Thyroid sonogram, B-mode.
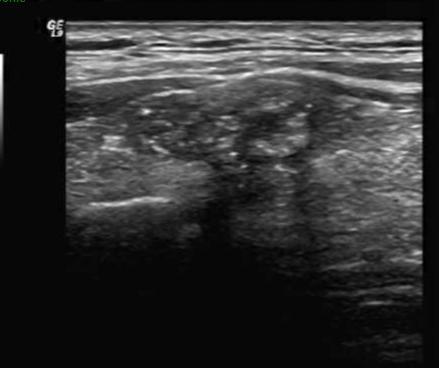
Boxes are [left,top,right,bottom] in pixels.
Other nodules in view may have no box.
nodule box: [121,79,368,196]
biopsy: malignant